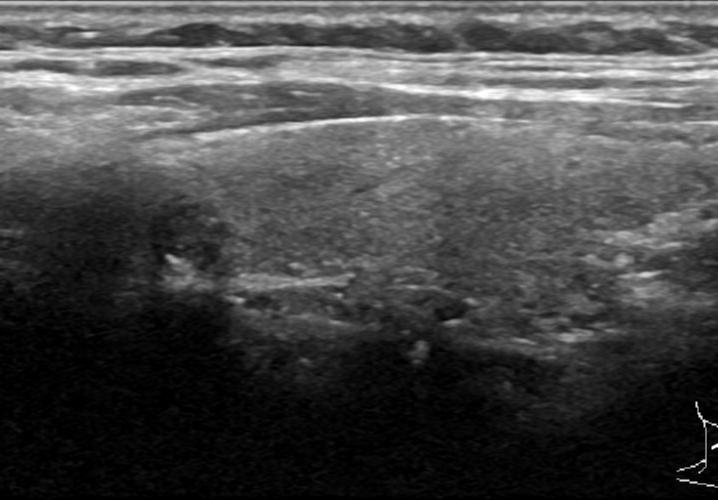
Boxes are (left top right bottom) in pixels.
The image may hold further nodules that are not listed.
B-mode ultrasound of the thyroid.
Findings: A thyroid nodule occupies (136 183 235 270).
Pathology: Malignant.